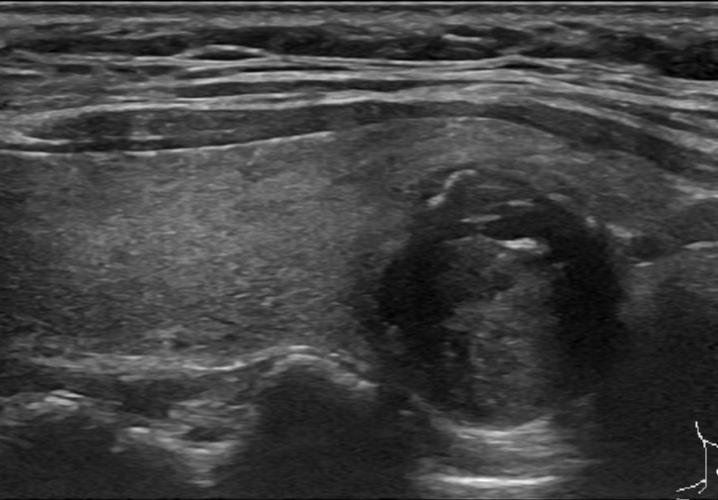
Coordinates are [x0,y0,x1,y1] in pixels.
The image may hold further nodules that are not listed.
B-mode thyroid ultrasound.
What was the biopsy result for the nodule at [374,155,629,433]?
Biopsy showed a malignant nodule.